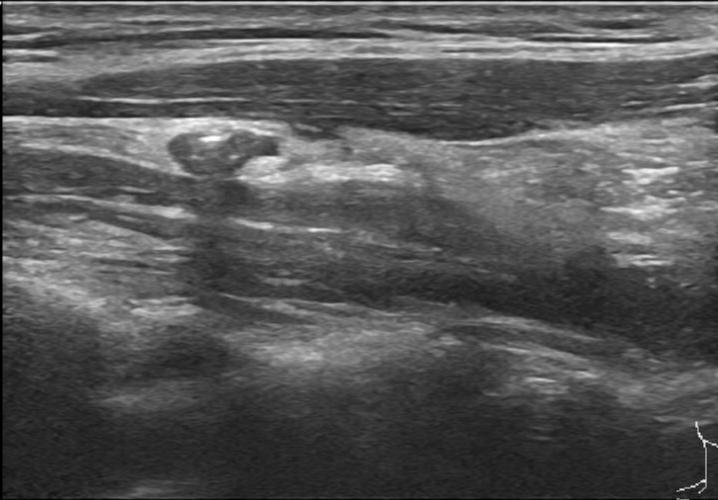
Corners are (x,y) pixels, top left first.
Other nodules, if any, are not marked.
B-mode thyroid ultrasound.
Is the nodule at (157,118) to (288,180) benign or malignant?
Biopsy showed a malignant nodule.